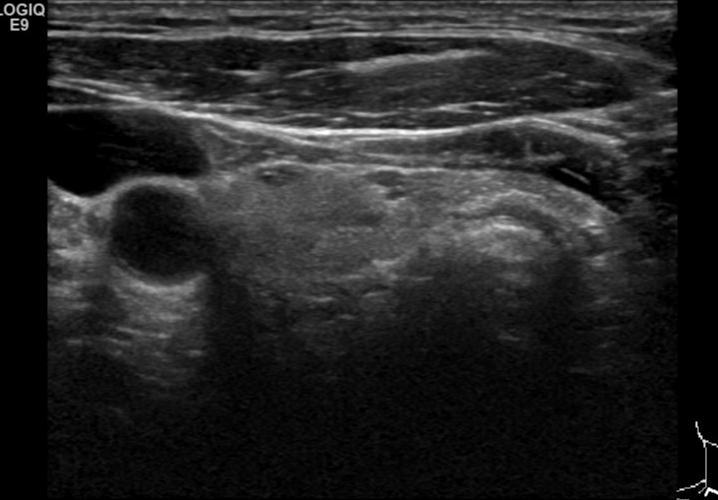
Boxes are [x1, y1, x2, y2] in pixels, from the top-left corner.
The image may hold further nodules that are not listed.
B-mode thyroid ultrasound.
Benign nodule (biopsy-confirmed): [248, 156, 316, 194].